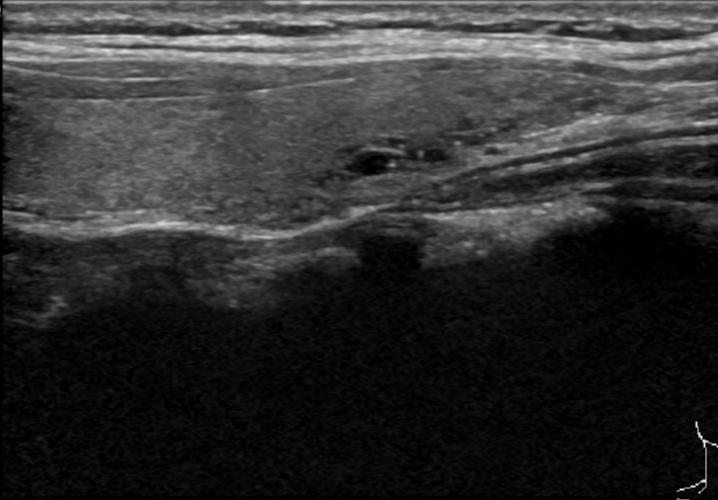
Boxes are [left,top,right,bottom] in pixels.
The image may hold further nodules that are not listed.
Neck ultrasound showing the thyroid, grey scale.
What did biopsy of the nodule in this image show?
It was benign on biopsy.
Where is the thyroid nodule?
At [328,133,412,186].